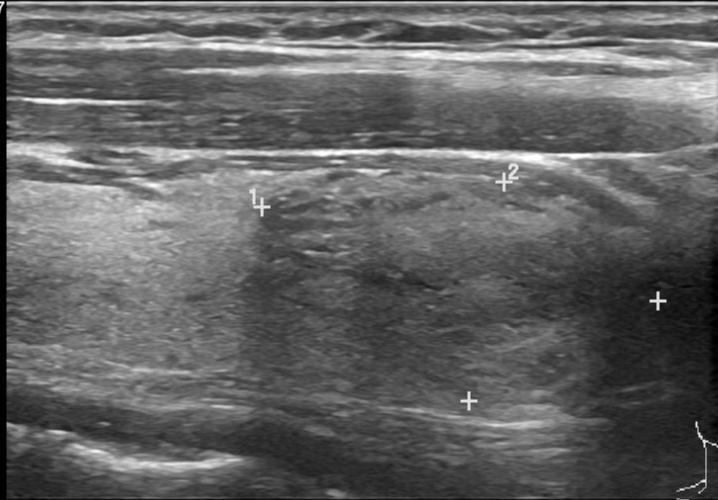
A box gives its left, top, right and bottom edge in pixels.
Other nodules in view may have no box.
Still image from a thyroid ultrasound examination.
A thyroid nodule occupies [260, 158, 657, 395]. Biopsy showed it to be benign.